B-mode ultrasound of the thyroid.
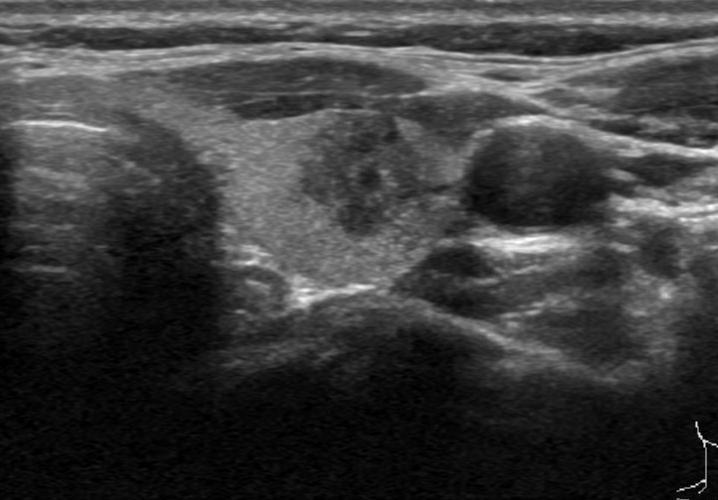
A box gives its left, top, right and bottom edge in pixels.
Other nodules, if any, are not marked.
Location: [288, 103, 426, 240]
Pathology: malignant